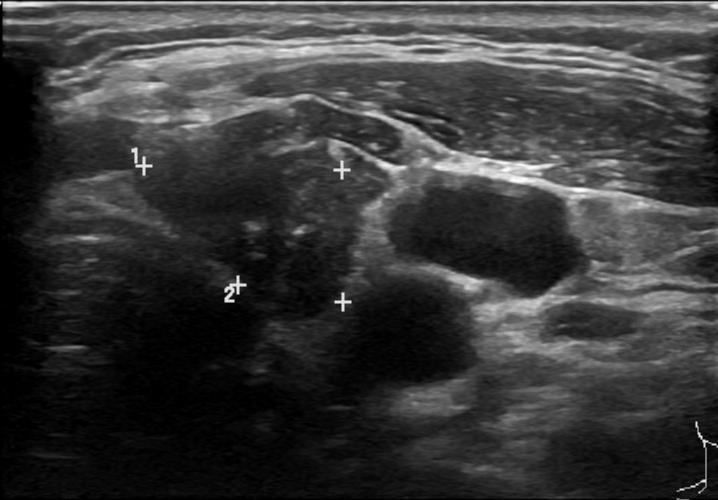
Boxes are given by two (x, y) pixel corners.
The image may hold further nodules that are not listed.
B-mode thyroid ultrasound.
FINDINGS
Thyroid nodule at (139, 127)-(397, 321).
BIOPSY
Malignant nodule.